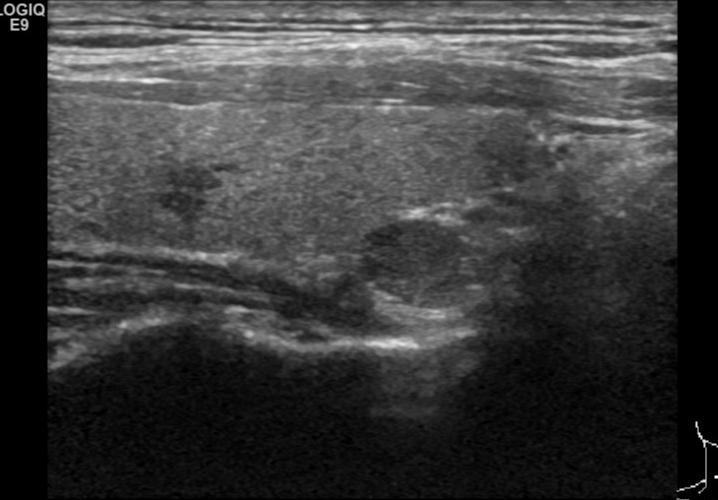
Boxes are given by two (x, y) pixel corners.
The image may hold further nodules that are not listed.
This is a B-mode ultrasound image of the thyroid gland.
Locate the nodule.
At (148, 151)-(227, 237).
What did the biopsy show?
It was malignant on biopsy.